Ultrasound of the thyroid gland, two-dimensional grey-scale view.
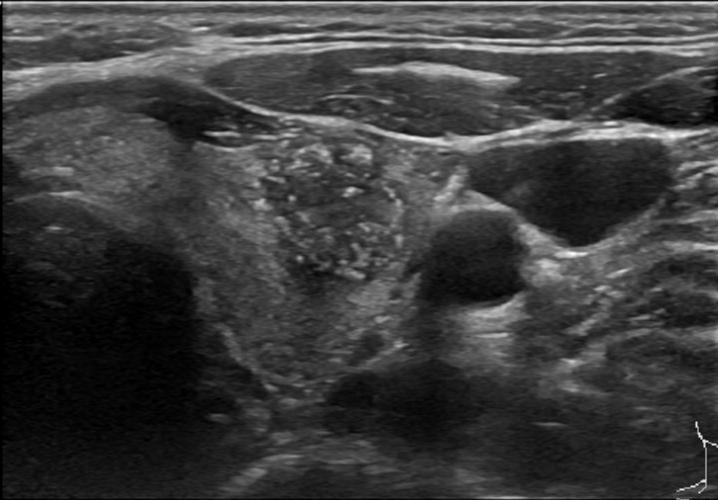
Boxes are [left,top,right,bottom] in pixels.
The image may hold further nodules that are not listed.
Finding: A thyroid nodule is seen at [253,130,418,300].
Outcome: Malignant nodule.